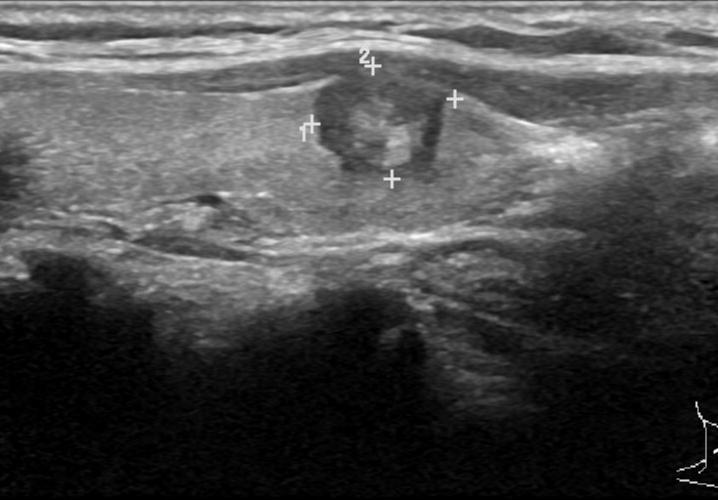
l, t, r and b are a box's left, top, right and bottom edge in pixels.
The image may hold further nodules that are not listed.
This is a B-mode ultrasound image of the thyroid gland.
FINDINGS
A thyroid nodule is seen at (l=308, t=71, r=448, b=180). It spans about a fifth of the image width.
BIOPSY
Malignant nodule.